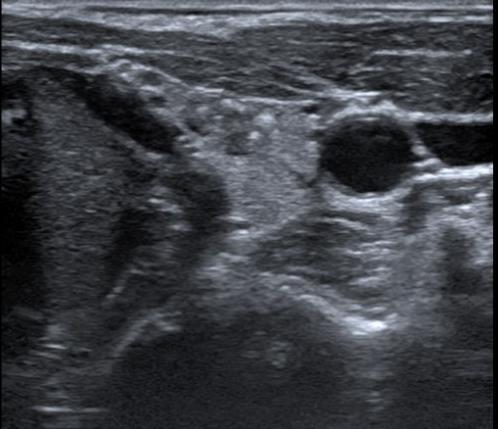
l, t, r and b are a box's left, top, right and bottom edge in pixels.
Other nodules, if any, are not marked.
Grey-scale thyroid ultrasound image.
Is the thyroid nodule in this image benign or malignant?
It was malignant on biopsy.
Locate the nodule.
At (l=179, t=88, r=279, b=159).